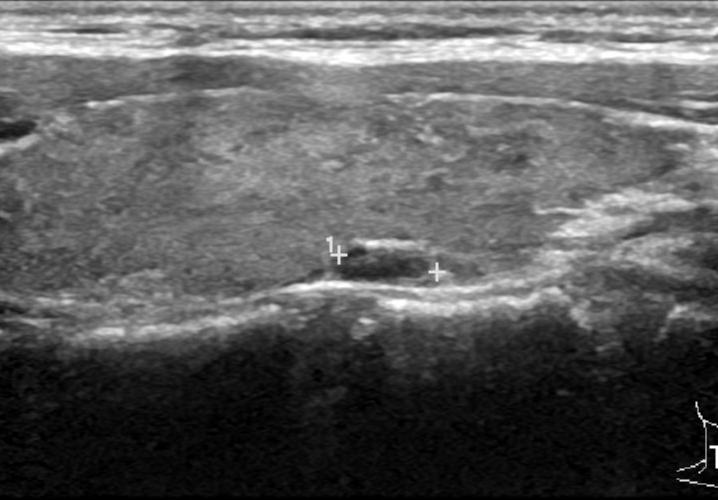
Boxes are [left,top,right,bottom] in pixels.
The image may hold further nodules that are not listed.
Grey-scale thyroid ultrasound image.
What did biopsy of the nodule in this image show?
Biopsy showed a benign nodule.
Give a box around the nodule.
The nodule is at [346,228,430,287].